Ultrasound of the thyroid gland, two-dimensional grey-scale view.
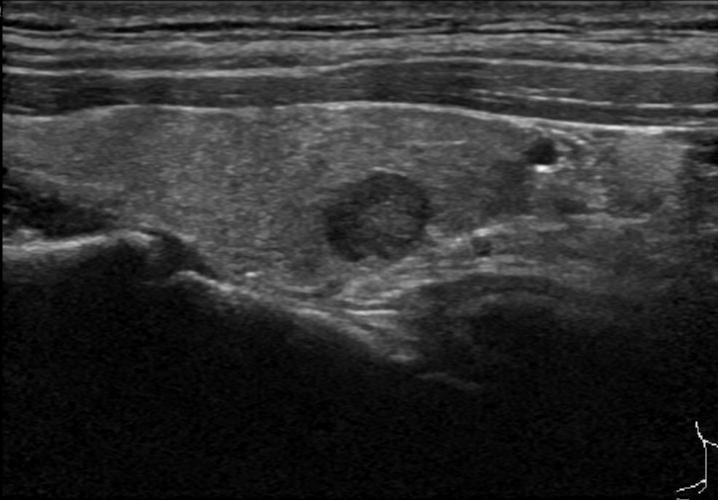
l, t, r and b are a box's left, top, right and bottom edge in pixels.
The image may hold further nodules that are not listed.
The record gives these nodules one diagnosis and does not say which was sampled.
Two nodules are marked, from left to right: (l=319, t=165, r=427, b=267); (l=520, t=130, r=570, b=182). The diagnosis recorded for this image is benign.